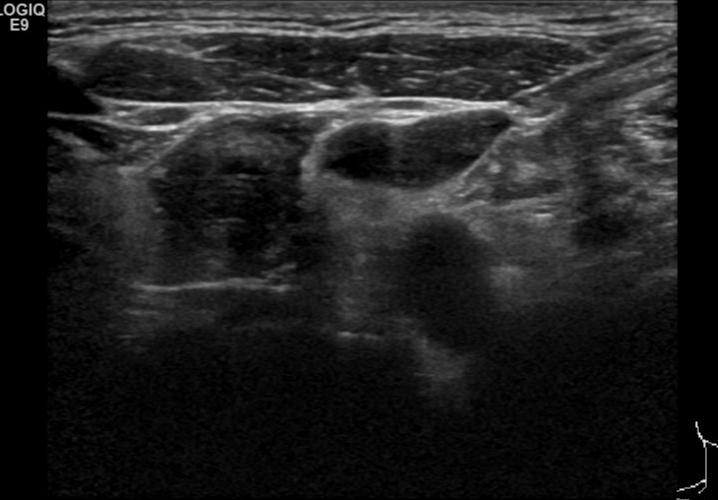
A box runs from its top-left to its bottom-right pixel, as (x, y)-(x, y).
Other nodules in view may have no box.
Ultrasound of the thyroid gland, two-dimensional grey-scale view.
Thyroid nodule at (131, 119)-(313, 272). It was benign on biopsy.